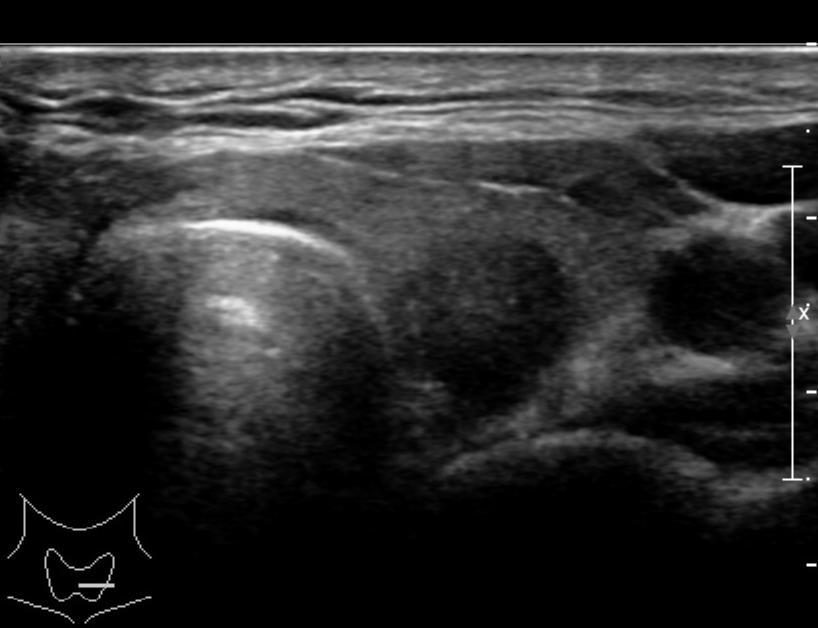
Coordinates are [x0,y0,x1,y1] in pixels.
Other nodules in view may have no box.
Neck ultrasound showing the thyroid, grey scale.
Biopsy result: malignant
Nodule: [371,215,605,417]